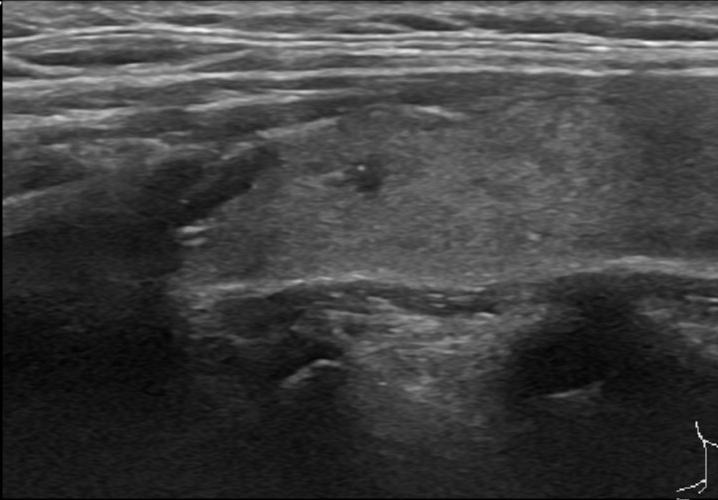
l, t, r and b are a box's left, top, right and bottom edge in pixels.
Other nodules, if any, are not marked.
Thyroid sonogram, B-mode.
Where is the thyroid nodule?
At (l=339, t=146, r=398, b=204).
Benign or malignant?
Benign.